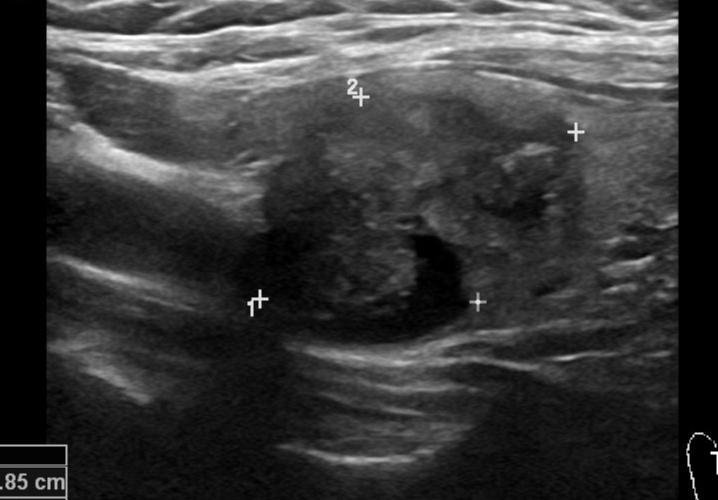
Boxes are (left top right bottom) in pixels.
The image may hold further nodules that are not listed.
Ultrasound of the thyroid gland, two-dimensional grey-scale view.
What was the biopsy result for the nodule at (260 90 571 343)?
Biopsy showed a malignant nodule.